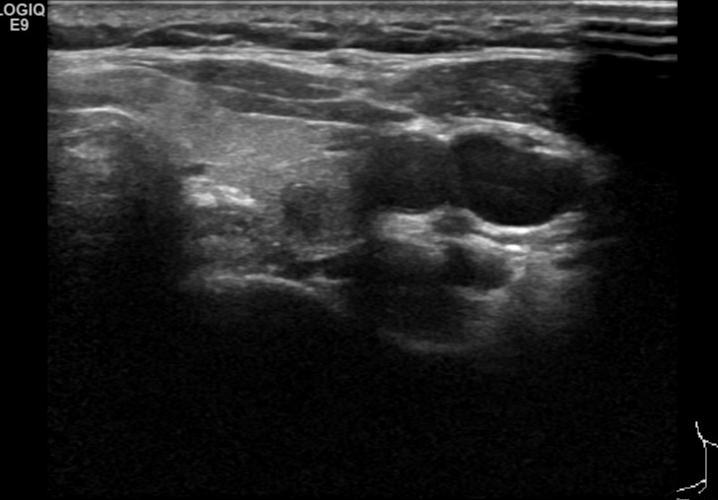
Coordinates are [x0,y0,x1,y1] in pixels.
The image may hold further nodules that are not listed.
Thyroid sonogram, B-mode.
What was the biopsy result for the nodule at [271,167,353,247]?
Malignant on biopsy.